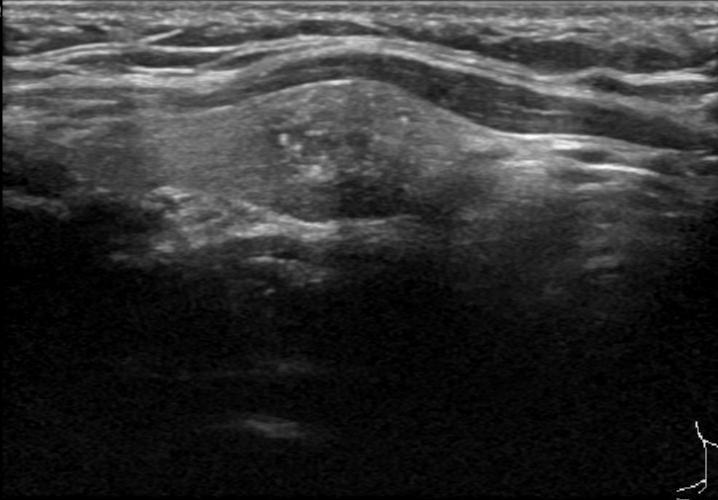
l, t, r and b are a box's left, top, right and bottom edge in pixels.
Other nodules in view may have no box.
This is a B-mode ultrasound image of the thyroid gland.
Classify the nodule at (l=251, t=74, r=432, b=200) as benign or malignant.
It was malignant on biopsy.